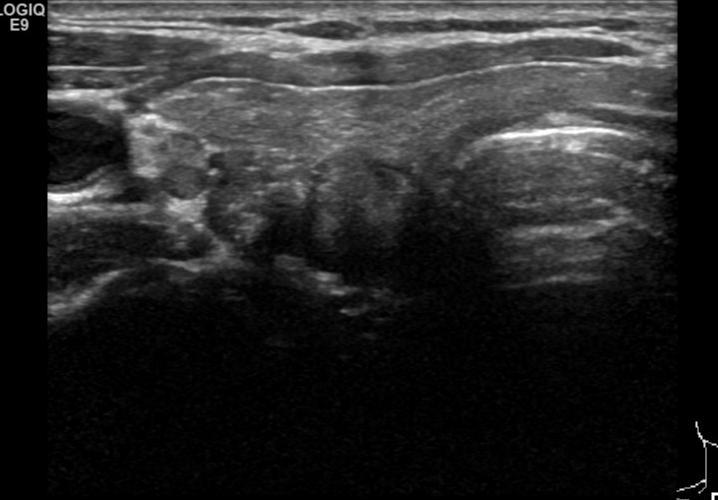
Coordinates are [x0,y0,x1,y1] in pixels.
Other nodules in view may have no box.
This is a B-mode ultrasound image of the thyroid gland.
There is a thyroid nodule at [204,146,442,306]. The biopsy-confirmed diagnosis is malignant.